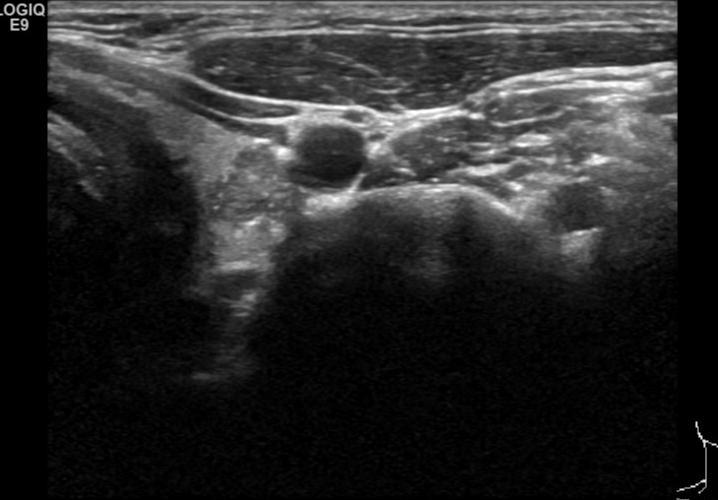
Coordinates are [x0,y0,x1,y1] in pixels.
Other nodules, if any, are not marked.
Still image from a thyroid ultrasound examination.
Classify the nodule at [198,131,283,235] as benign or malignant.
It was malignant on biopsy.